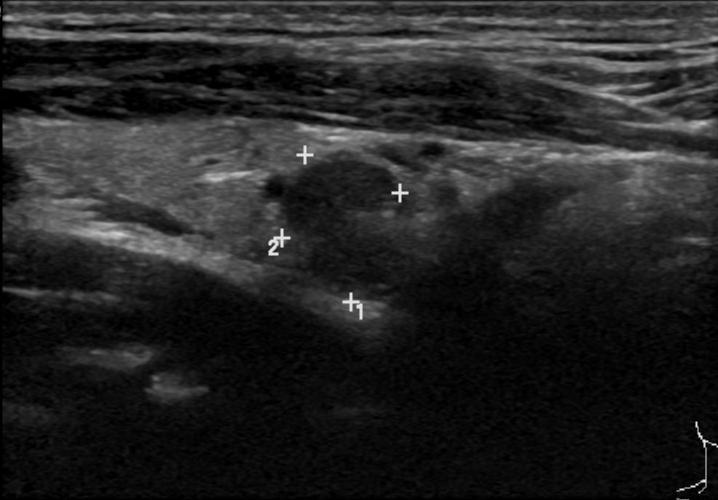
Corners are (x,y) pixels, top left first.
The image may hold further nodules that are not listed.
This is a B-mode ultrasound image of the thyroid gland.
Malignant nodule (biopsy-confirmed): (271,158) to (405,300).